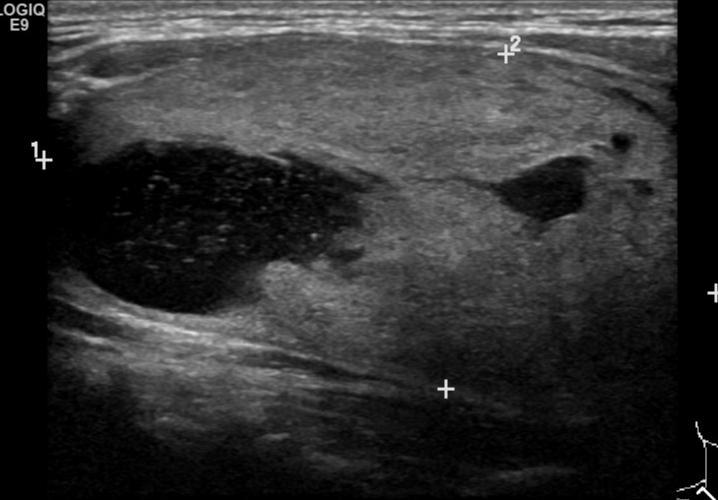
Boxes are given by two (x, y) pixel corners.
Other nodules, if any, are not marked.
B-mode thyroid ultrasound.
At (54, 51)-(685, 382) there is a thyroid nodule that proved benign on biopsy.